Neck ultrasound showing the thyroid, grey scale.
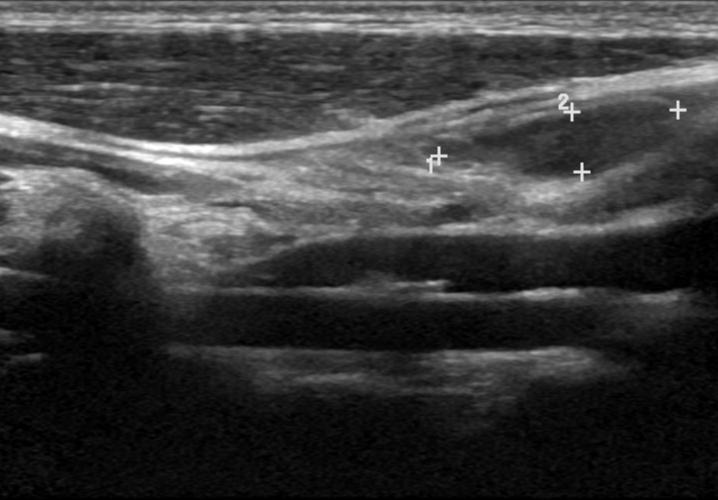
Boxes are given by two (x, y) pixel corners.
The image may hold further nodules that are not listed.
Thyroid nodule at (435, 96)-(682, 179). Biopsy showed it to be benign.